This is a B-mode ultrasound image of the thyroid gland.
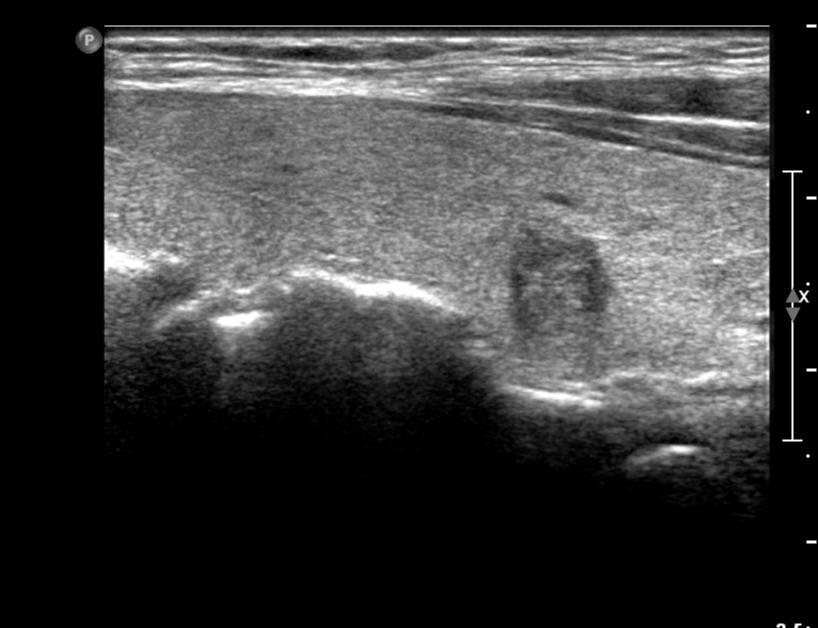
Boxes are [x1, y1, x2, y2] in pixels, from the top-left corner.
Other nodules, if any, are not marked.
{"nodules": [{"box": [499, 215, 612, 339]}], "biopsy": "malignant"}